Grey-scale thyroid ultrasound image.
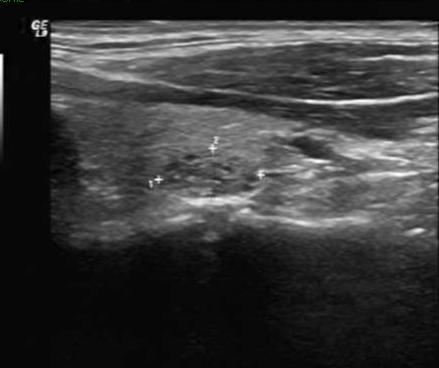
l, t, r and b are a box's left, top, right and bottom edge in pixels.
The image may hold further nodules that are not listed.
A nodule lies at (l=157, t=148, r=259, b=205). Benign on biopsy.